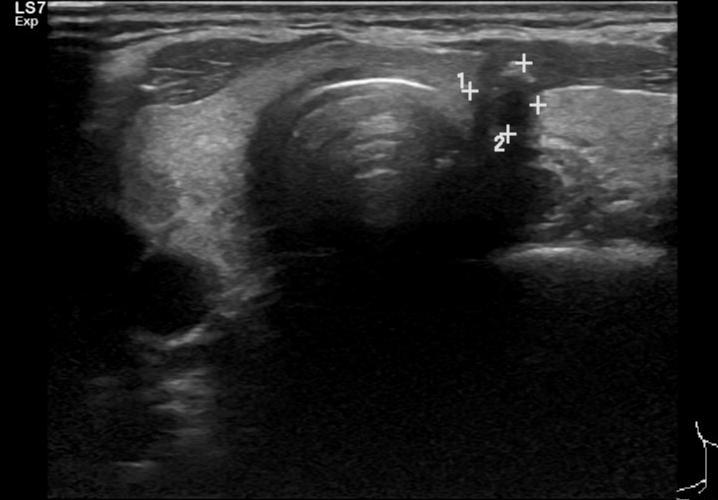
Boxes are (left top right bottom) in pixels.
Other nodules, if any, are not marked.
Thyroid sonogram, B-mode.
Findings: A thyroid nodule is seen at (473 58 534 130).
Pathology: Malignant.